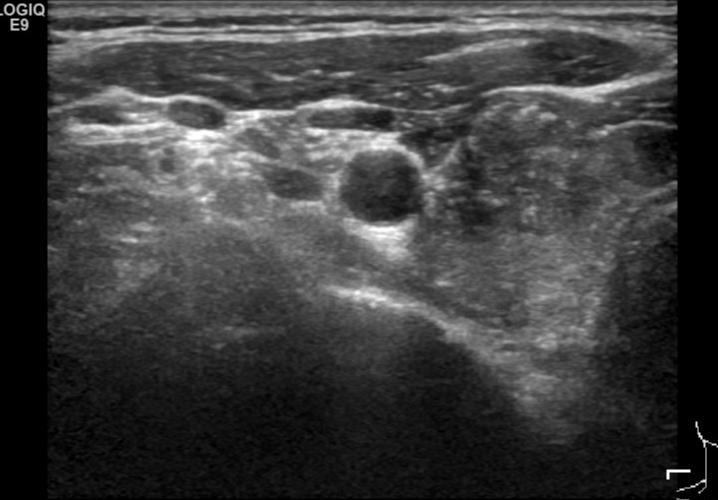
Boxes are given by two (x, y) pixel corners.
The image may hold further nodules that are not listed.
Grey-scale thyroid ultrasound image.
nodule box: (422, 90)-(605, 247)
biopsy: malignant